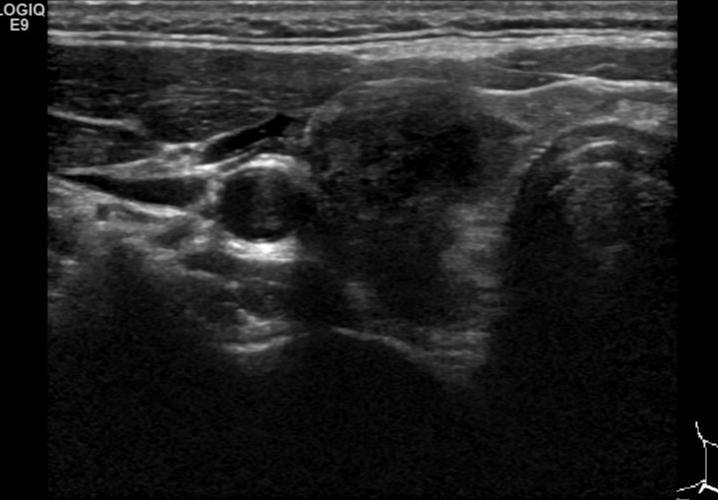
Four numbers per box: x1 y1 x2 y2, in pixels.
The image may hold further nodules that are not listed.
Still image from a thyroid ultrasound examination.
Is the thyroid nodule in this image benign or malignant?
Biopsy showed a malignant nodule.
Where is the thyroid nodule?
(299 69 526 340)